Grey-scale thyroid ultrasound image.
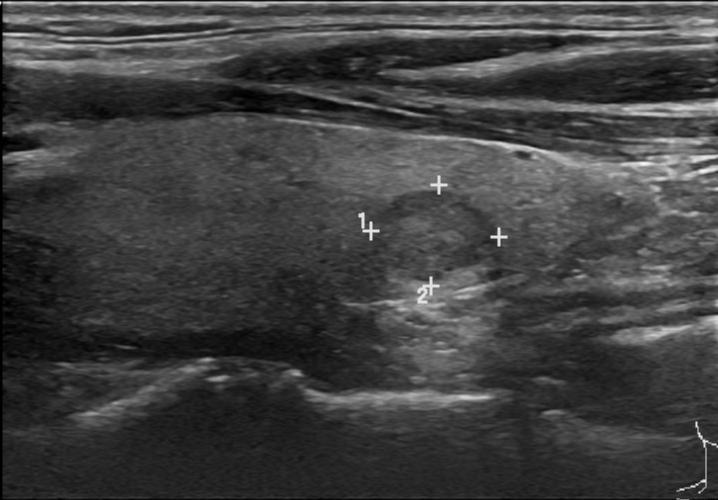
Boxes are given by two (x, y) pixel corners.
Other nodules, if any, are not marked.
Finding: There is a thyroid nodule at (365, 187)-(496, 279). Its width is about a sixth of the image's.
Outcome: Benign.